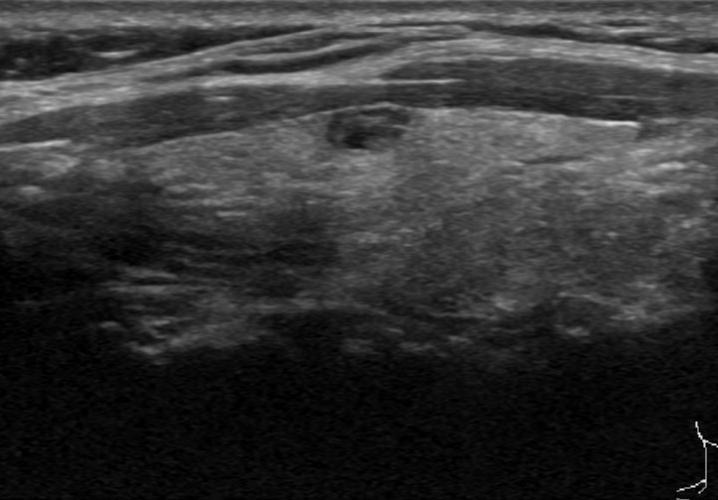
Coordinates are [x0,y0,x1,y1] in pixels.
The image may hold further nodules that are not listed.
Neck ultrasound showing the thyroid, grey scale.
A benign thyroid nodule, confirmed by biopsy, at [321,102,422,156].